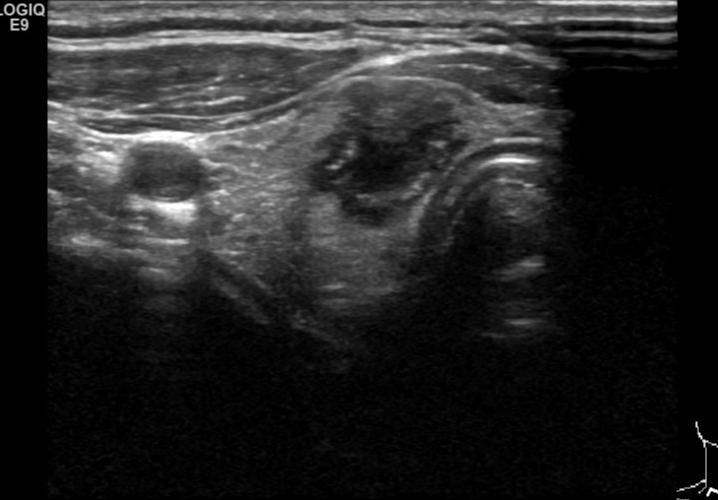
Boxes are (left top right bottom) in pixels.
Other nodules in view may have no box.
Still image from a thyroid ultrasound examination.
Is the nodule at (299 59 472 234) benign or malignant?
It was malignant on biopsy.